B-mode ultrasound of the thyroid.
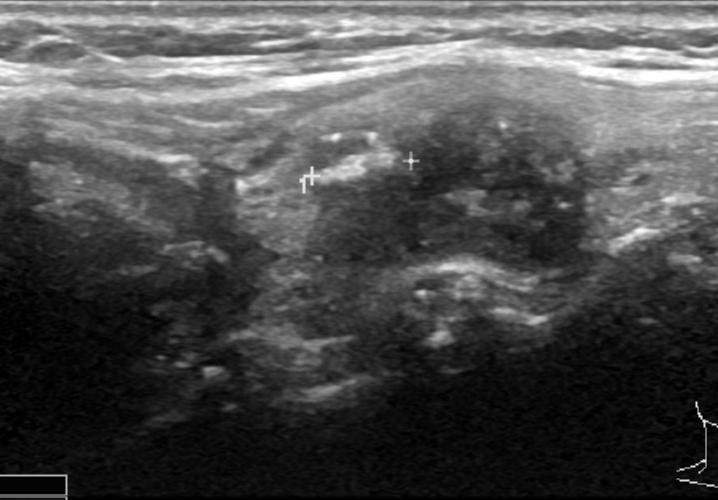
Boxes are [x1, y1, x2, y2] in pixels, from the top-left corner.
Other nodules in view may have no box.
{"nodules": [{"box": [313, 151, 400, 195]}], "biopsy": "malignant"}